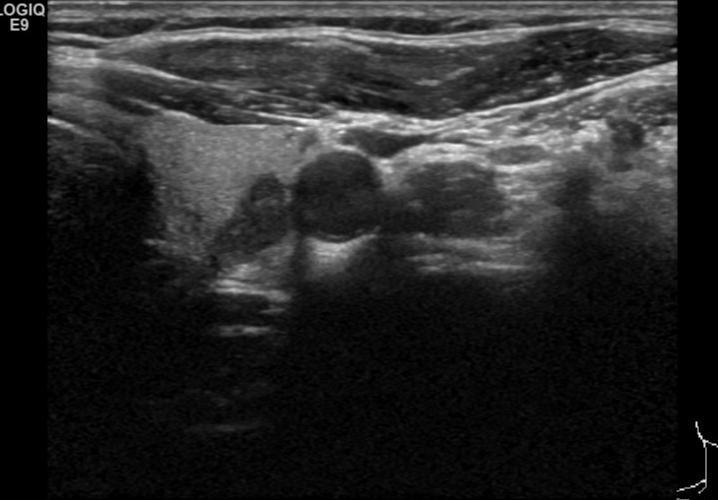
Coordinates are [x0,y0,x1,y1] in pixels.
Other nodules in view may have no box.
This is a B-mode ultrasound image of the thyroid gland.
FINDINGS
Thyroid nodule at [192,163,301,286].
BIOPSY
Malignant nodule.